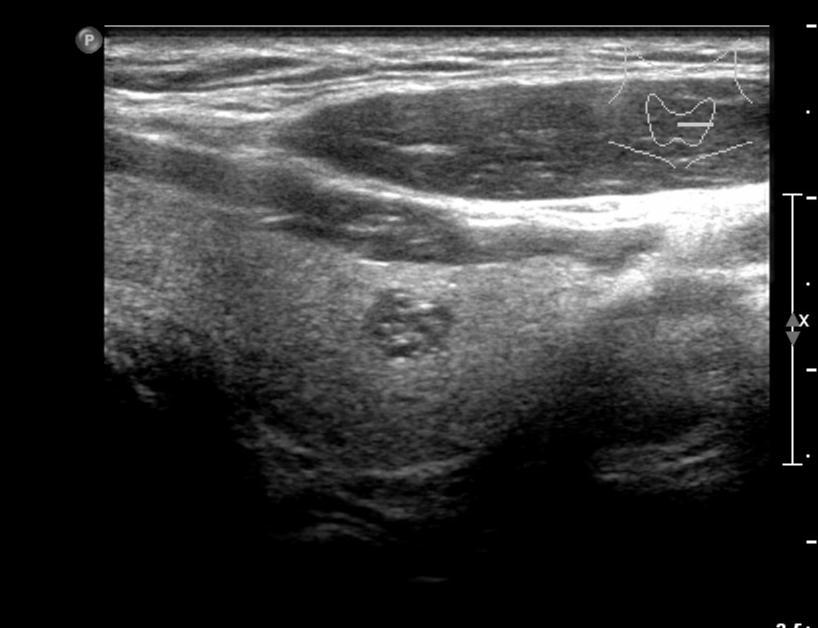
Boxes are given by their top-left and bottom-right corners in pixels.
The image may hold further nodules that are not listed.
Neck ultrasound showing the thyroid, grey scale.
Malignant nodule (biopsy-confirmed): (351,284) to (451,366). It spans about an eighth of the image width.